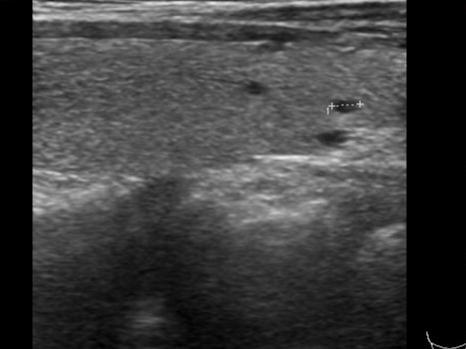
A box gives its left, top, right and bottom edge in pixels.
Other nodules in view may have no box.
Ultrasound of the thyroid gland, two-dimensional grey-scale view.
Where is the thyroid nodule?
At [236, 71, 274, 100].
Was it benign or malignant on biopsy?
Biopsy showed a benign nodule.